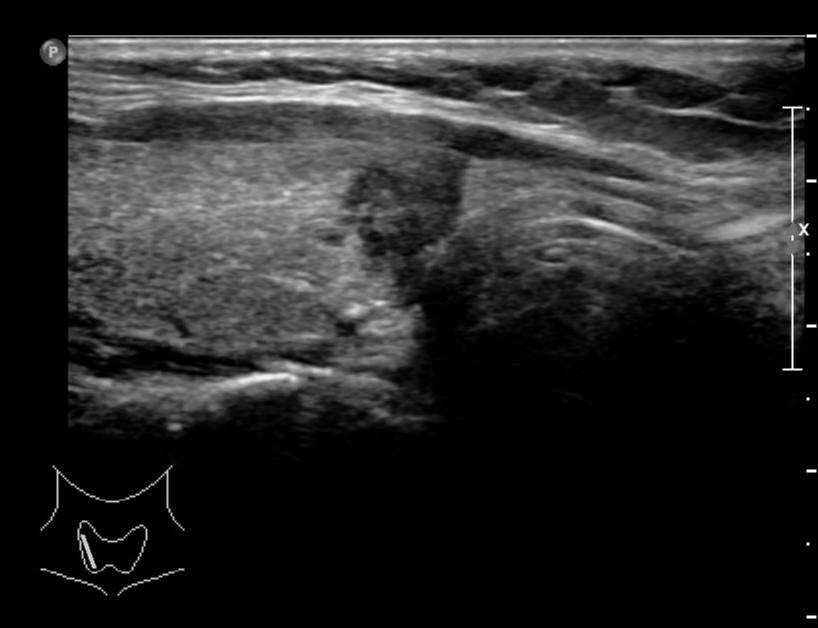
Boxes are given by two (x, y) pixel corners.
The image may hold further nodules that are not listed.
B-mode ultrasound of the thyroid.
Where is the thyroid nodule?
The nodule is at (336, 135)-(477, 261).
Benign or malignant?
Malignant on biopsy.